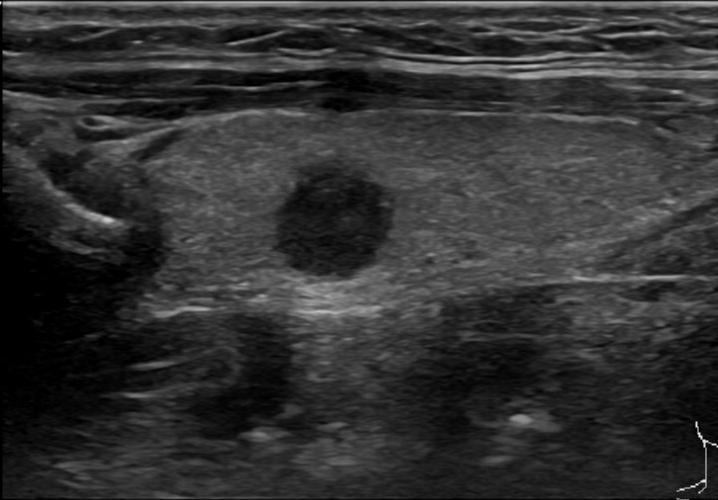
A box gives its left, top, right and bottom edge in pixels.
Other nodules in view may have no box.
This is a B-mode ultrasound image of the thyroid gland.
Thyroid nodule at [255, 150, 410, 288]. It spans about a fifth of the image width. Biopsy confirmed a malignant nodule.